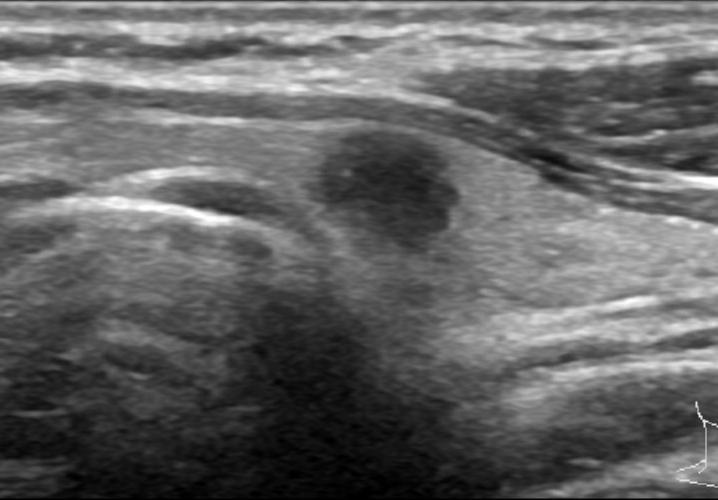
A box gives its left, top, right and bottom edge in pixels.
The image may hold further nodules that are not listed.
Still image from a thyroid ultrasound examination.
Ultrasound: A nodule lies at [309, 123, 466, 252].
Biopsy: Malignant.